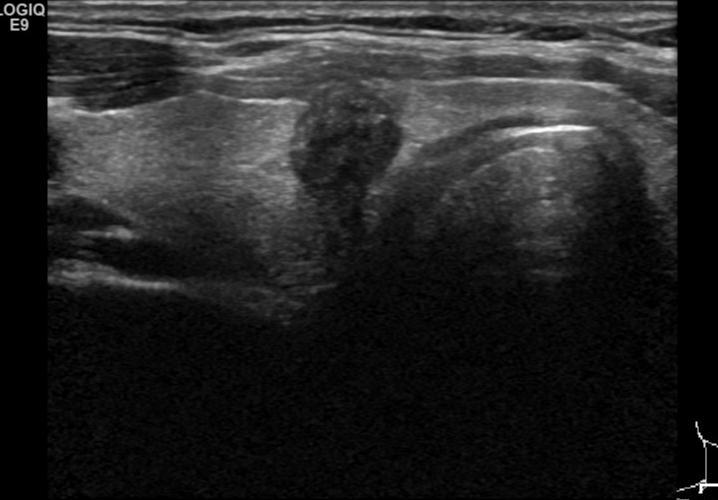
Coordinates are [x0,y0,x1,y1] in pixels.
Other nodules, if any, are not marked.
Thyroid sonogram, B-mode.
{"nodules": [{"box": [281,71,413,216]}], "biopsy": "malignant"}